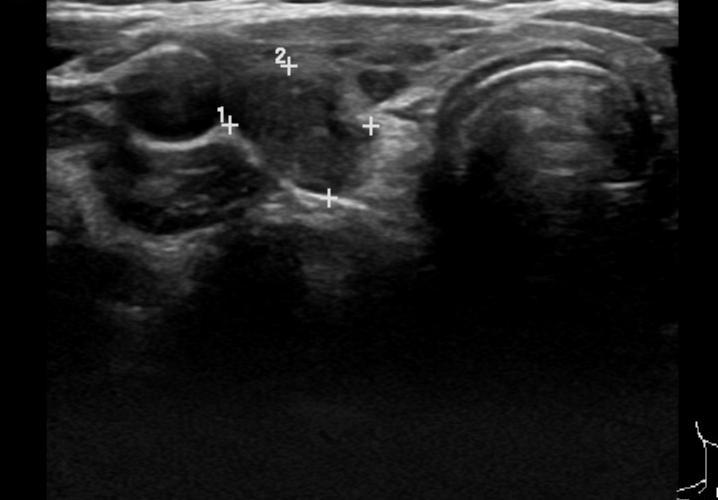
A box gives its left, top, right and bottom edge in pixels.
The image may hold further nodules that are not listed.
B-mode ultrasound of the thyroid.
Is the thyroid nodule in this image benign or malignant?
Malignant on biopsy.
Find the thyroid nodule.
The nodule is at [223, 74, 386, 200].